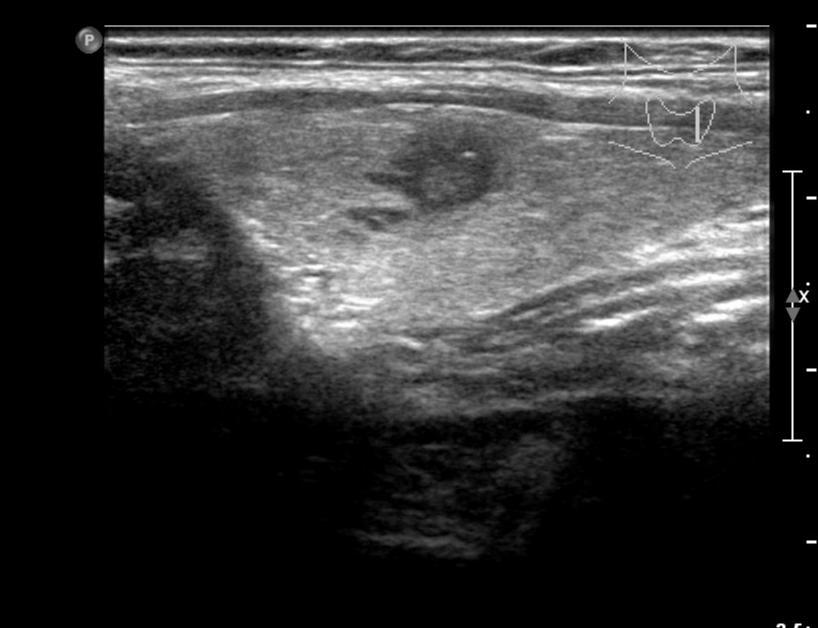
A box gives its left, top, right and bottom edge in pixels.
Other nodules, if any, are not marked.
Ultrasound of the thyroid gland, two-dimensional grey-scale view.
{"nodules": [{"box": [371, 119, 505, 221]}], "biopsy": "malignant"}